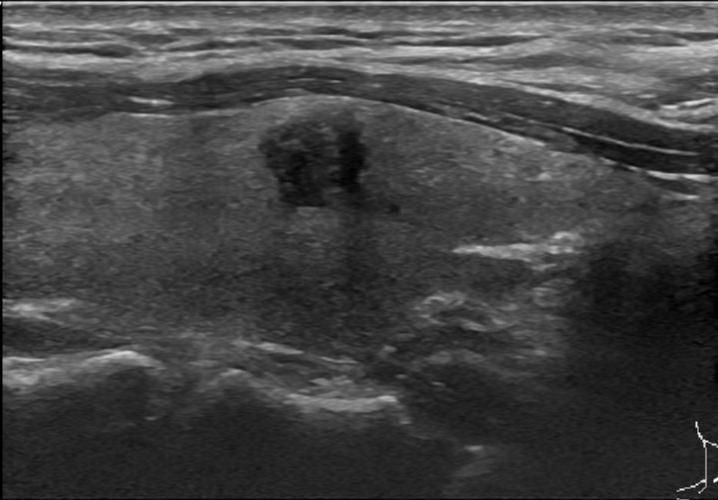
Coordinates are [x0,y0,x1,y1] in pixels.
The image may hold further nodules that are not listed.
B-mode thyroid ultrasound.
Malignant nodule (biopsy-confirmed): [260,105,381,220]. Its width is about a sixth of the image's.